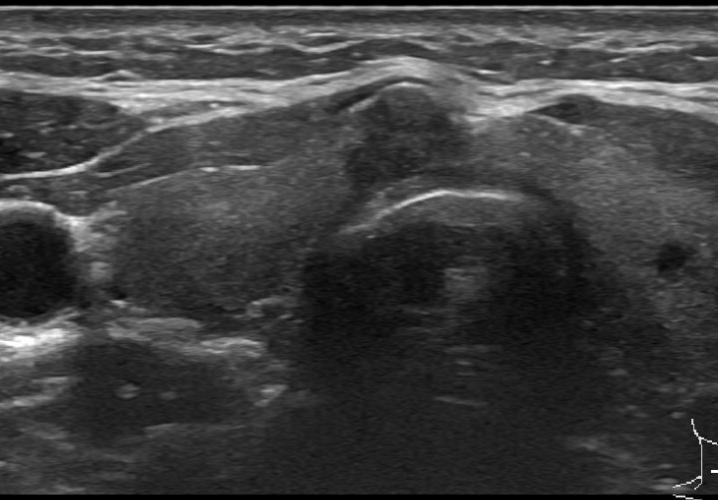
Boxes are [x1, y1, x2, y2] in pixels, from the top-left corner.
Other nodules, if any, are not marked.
Still image from a thyroid ultrasound examination.
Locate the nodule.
The nodule is at [334, 72, 490, 204].
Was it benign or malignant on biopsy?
It was malignant on biopsy.